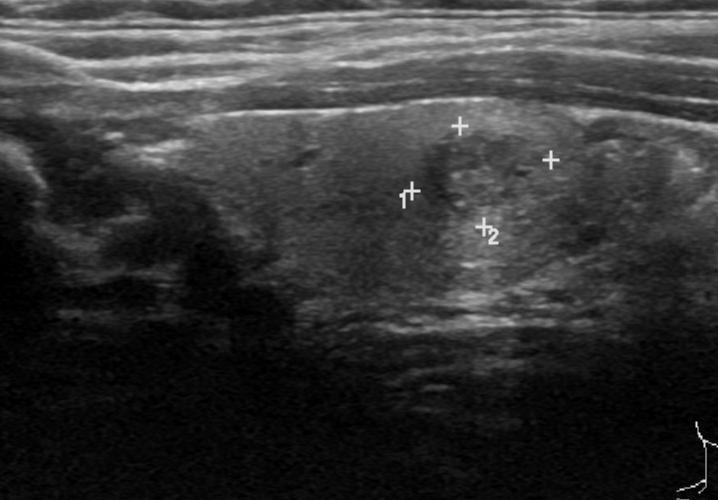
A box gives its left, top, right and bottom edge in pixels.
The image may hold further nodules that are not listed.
B-mode thyroid ultrasound.
{"nodules": [{"box": [416, 131, 541, 214]}], "biopsy": "malignant"}